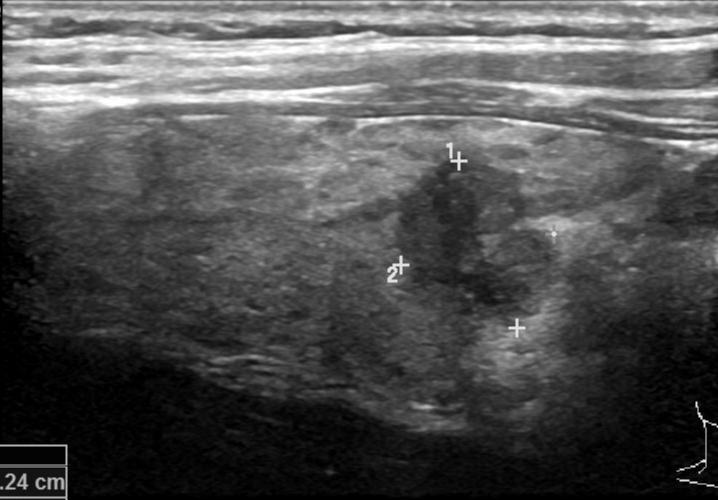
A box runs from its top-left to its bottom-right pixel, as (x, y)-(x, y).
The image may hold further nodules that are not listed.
Grey-scale thyroid ultrasound image.
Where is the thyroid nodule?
At (398, 159)-(558, 325).
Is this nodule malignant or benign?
It was malignant on biopsy.